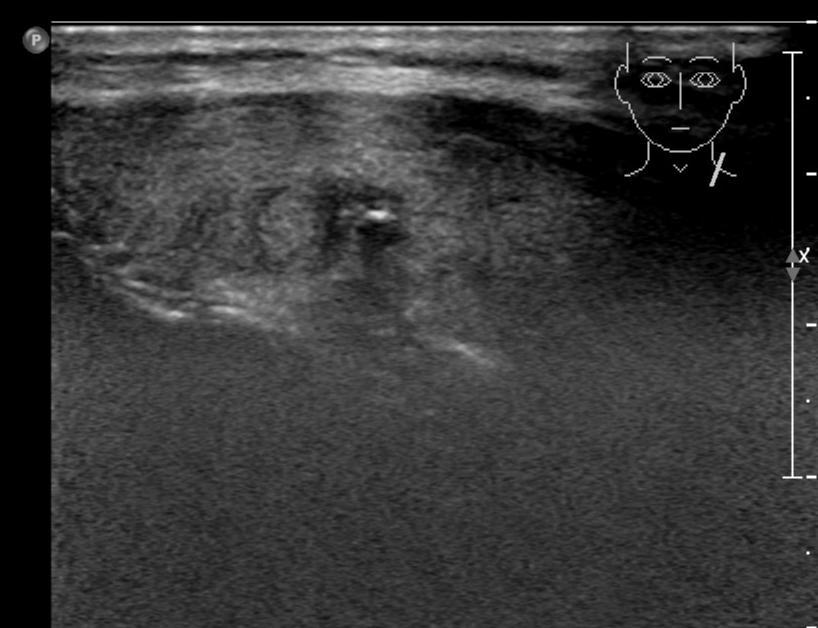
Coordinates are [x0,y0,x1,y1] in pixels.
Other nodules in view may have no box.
B-mode ultrasound of the thyroid.
Thyroid nodule at [333,173,405,265]. Biopsy showed it to be malignant.